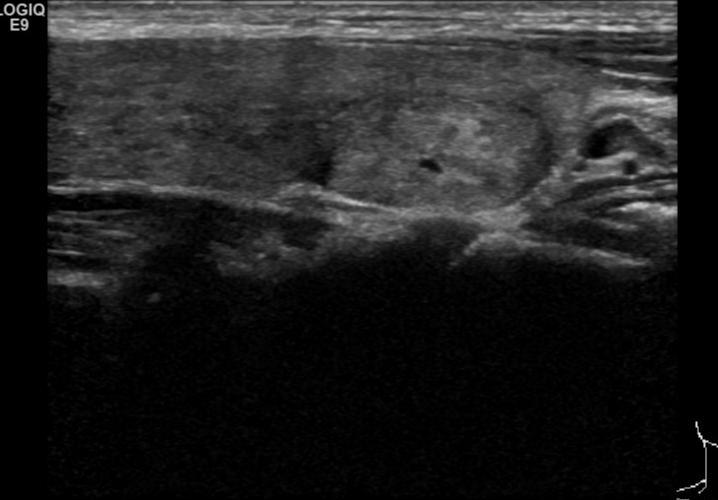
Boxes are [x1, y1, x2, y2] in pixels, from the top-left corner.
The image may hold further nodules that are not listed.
Still image from a thyroid ultrasound examination.
Biopsy-proven benign nodule at [201, 73, 574, 212].